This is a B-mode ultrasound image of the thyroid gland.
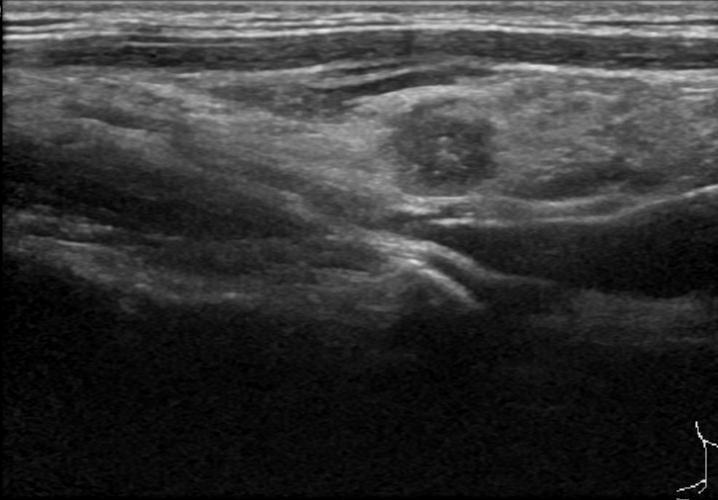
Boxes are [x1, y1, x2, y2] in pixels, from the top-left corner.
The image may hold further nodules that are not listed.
The nodule is at [380, 99, 500, 202]. Biopsy showed it to be malignant.